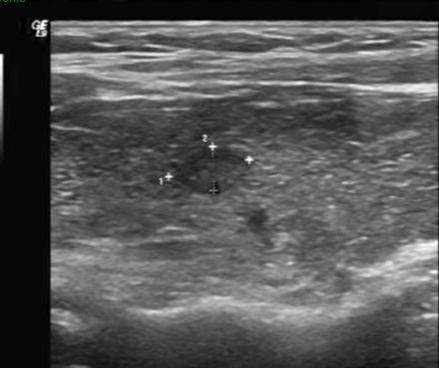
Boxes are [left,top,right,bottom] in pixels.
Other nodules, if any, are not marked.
Still image from a thyroid ultrasound examination.
The nodule is at [171,145,247,198]. Biopsy confirmed a benign nodule.